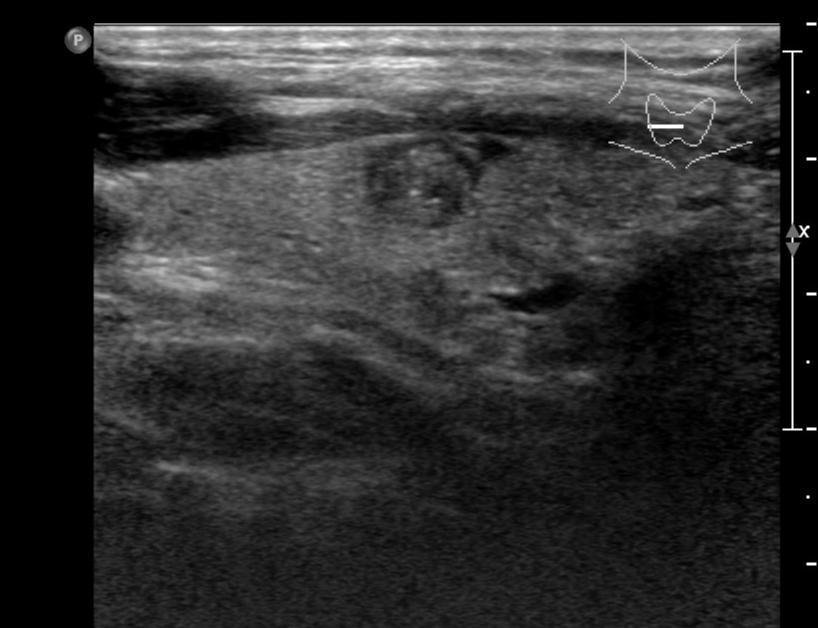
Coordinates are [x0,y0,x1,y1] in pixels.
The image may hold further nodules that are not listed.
Thyroid sonogram, B-mode.
Biopsy-proven malignant nodule at [351,130,487,229].